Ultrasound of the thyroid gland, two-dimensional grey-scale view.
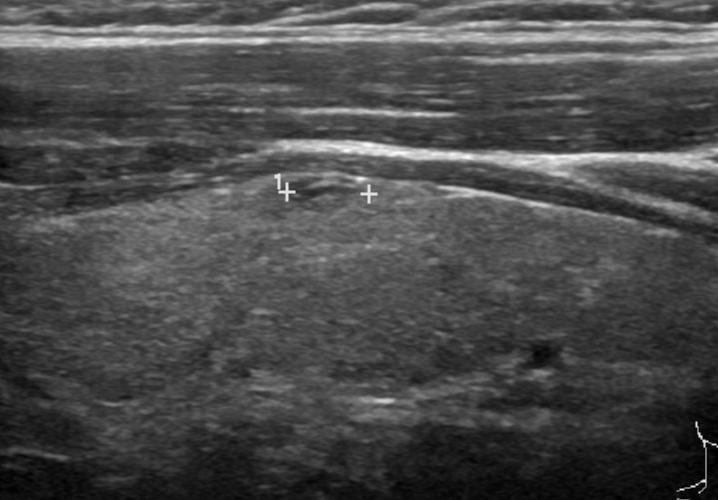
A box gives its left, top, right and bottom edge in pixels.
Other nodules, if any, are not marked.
biopsy: benign
nodule box: [289, 168, 366, 210]